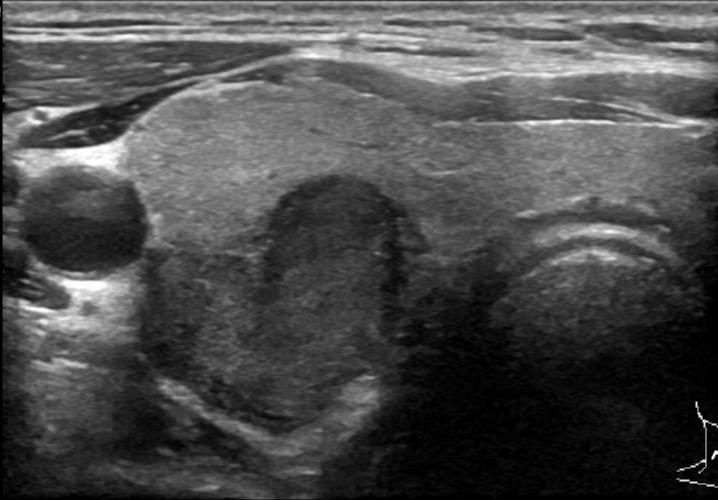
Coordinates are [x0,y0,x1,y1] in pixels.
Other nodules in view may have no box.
B-mode thyroid ultrasound.
Biopsy-proven malignant nodule at [144,164,425,445].